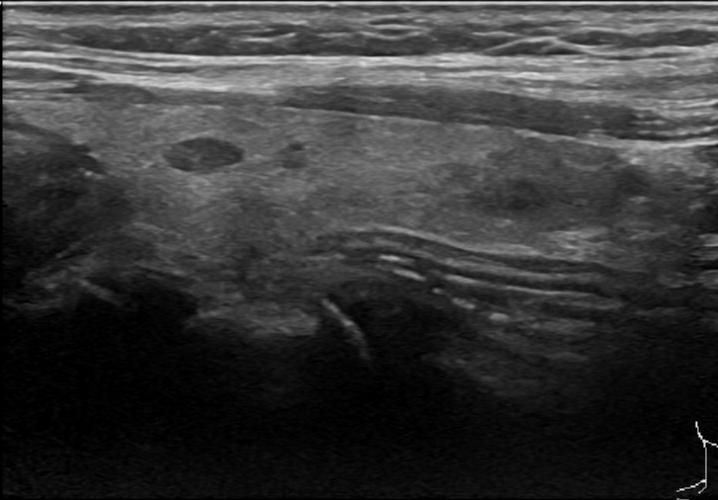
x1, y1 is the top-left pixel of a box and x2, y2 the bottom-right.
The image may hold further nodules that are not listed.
Ultrasound of the thyroid gland, two-dimensional grey-scale view.
nodule box: (x1=153 y1=130 x2=245 y2=177)
biopsy: benign